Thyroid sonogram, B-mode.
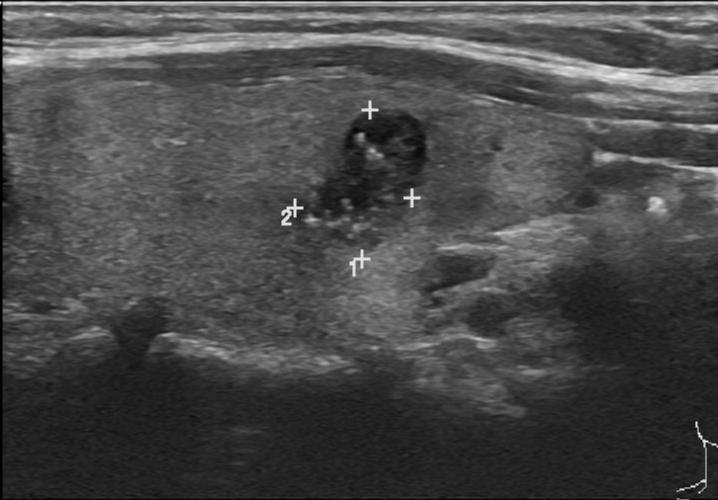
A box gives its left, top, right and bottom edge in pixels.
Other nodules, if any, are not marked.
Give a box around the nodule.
[297, 101, 429, 257]
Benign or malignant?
Malignant on biopsy.